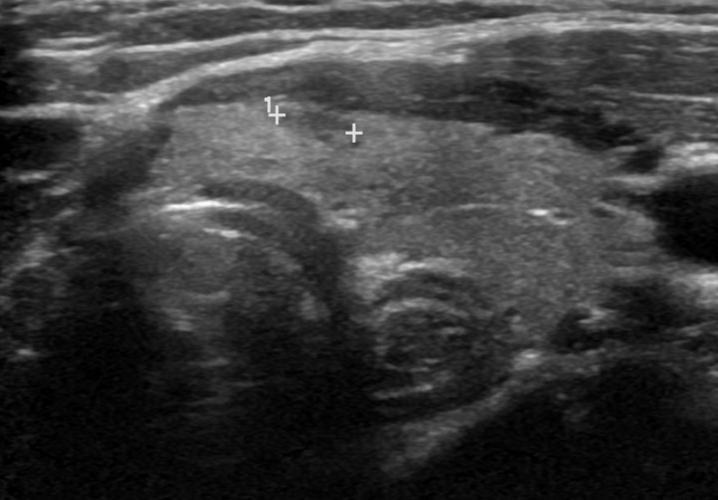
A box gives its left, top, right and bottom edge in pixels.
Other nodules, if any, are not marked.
B-mode ultrasound of the thyroid.
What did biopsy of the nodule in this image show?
Benign on biopsy.
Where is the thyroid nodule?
[281, 101, 345, 140]